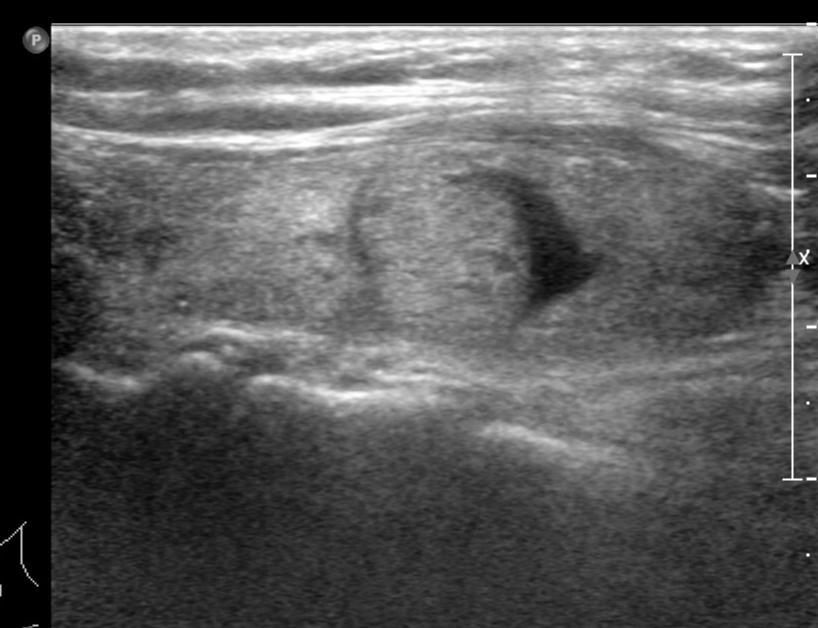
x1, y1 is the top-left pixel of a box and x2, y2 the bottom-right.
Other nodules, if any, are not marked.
Grey-scale thyroid ultrasound image.
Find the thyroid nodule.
(x1=346 y1=145 x2=599 y2=346)
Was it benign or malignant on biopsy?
Benign.